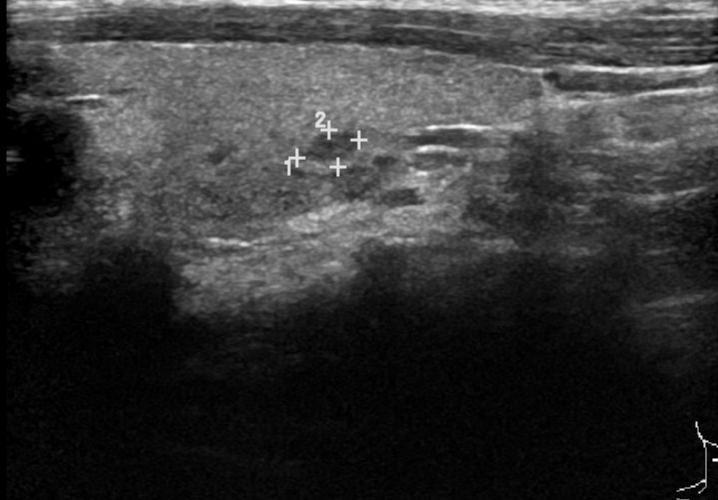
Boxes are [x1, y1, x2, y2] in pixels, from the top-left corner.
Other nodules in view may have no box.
B-mode ultrasound of the thyroid.
{"nodules": [{"box": [300, 135, 361, 168]}], "biopsy": "benign"}